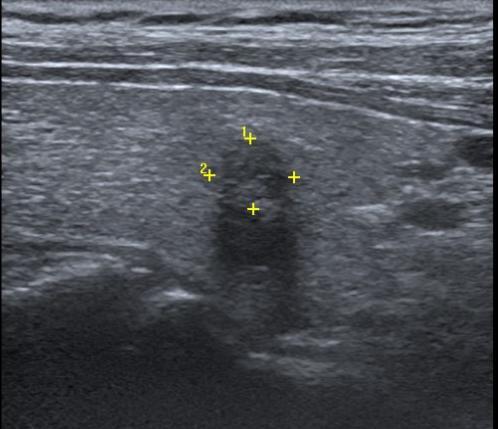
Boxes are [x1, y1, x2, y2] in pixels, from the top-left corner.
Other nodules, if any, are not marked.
This is a B-mode ultrasound image of the thyroid gland.
Thyroid nodule at [211, 139, 285, 205]. It spans about a sixth of the image width. The biopsy-confirmed diagnosis is benign.